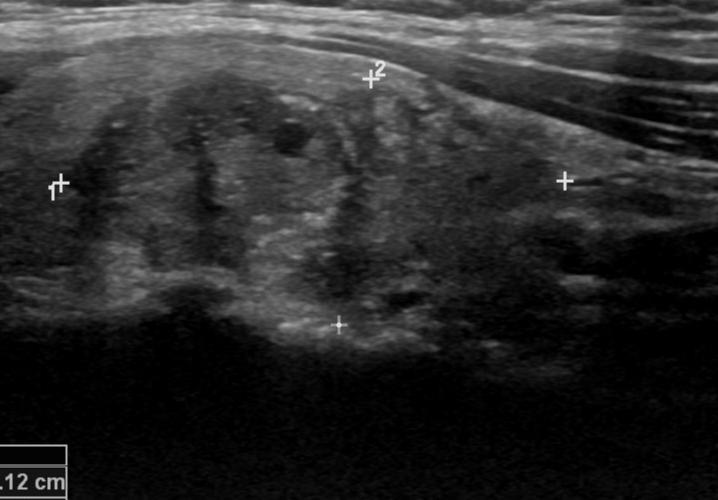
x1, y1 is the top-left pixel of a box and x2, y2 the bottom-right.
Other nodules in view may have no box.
This is a B-mode ultrasound image of the thyroid gland.
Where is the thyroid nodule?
The nodule is at (x1=68 y1=71 x2=557 y2=317).
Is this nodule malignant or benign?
Malignant on biopsy.